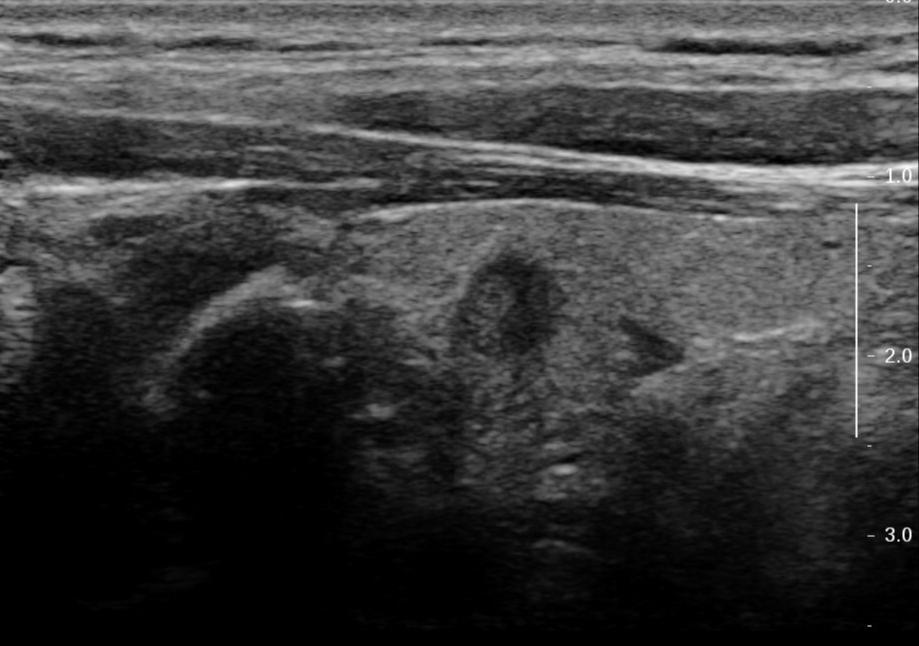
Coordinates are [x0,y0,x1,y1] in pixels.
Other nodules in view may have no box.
Neck ultrasound showing the thyroid, grey scale.
FINDINGS
A thyroid nodule is seen at [434,239,582,377].
BIOPSY
Malignant.